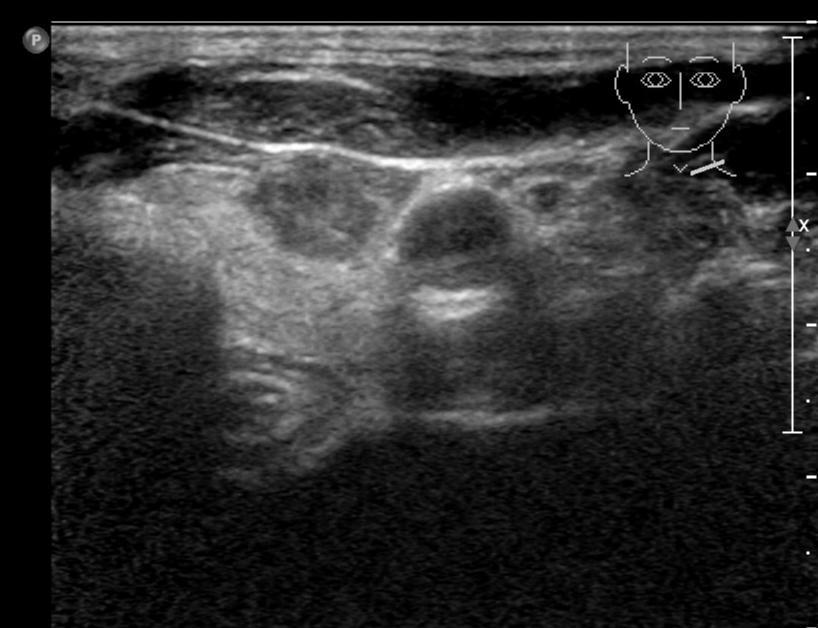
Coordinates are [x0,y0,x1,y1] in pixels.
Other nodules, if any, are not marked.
Thyroid sonogram, B-mode.
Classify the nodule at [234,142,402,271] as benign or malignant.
It was malignant on biopsy.